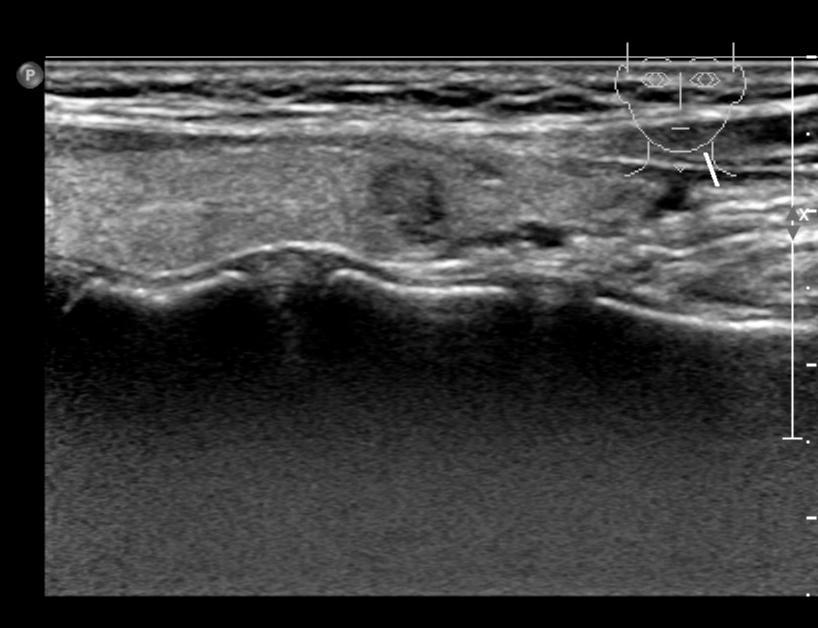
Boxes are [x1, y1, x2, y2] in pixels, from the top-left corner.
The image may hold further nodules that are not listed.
Neck ultrasound showing the thyroid, grey scale.
Finding: There is a thyroid nodule at [358, 157, 452, 252].
Outcome: Malignant nodule.